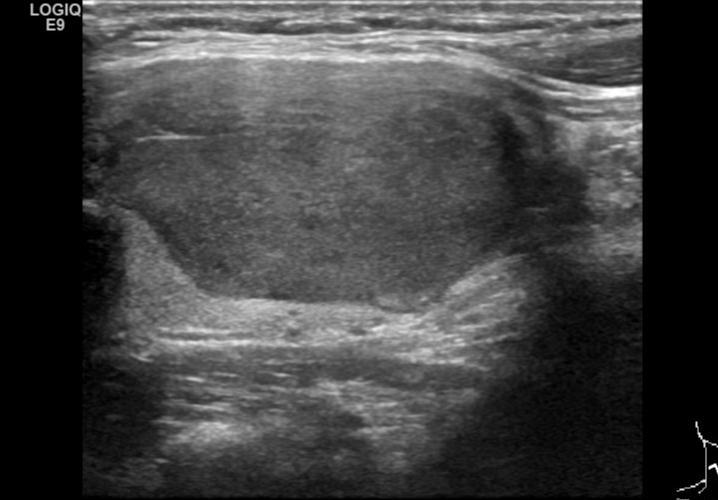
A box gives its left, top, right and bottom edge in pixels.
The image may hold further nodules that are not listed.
Neck ultrasound showing the thyroid, grey scale.
FINDINGS
A thyroid nodule is seen at [103, 49, 562, 316]. It spans about two thirds of the image width.
BIOPSY
Benign nodule.